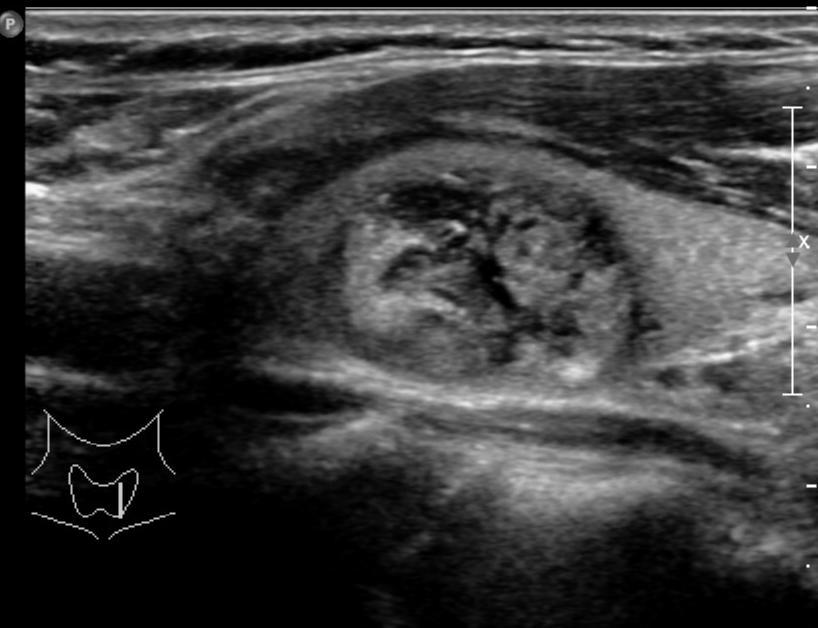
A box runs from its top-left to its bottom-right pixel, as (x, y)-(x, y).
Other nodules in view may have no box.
Ultrasound of the thyroid gland, two-dimensional grey-scale view.
Findings: A nodule lies at (311, 152)-(648, 394).
Pathology: Malignant.